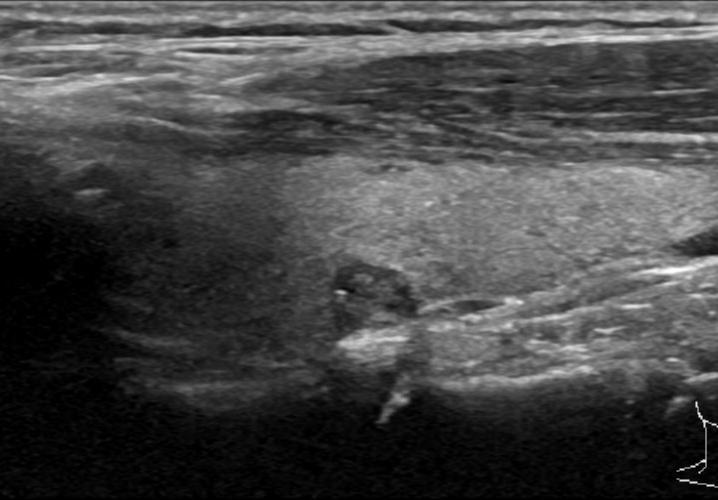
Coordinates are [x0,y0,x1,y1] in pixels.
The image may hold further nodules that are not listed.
Thyroid sonogram, B-mode.
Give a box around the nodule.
[317,251,426,335]
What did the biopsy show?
Biopsy showed a malignant nodule.